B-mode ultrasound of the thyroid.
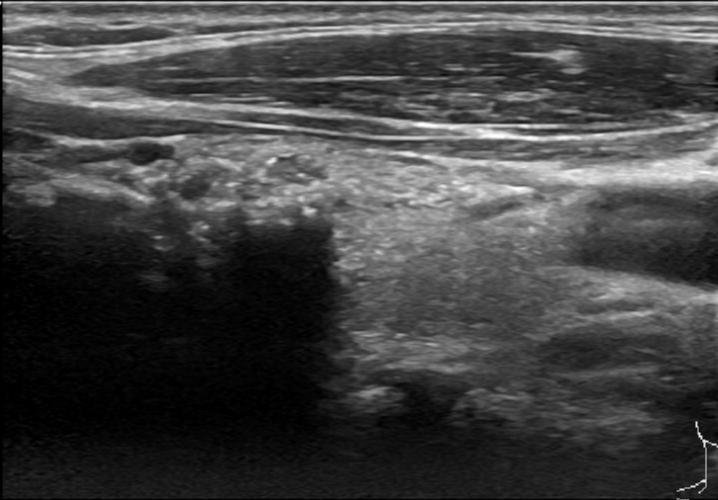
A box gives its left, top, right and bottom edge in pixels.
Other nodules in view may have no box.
A thyroid nodule occupies [164, 145, 340, 234]. Its width is about a quarter of the image's. The biopsy-confirmed diagnosis is malignant.